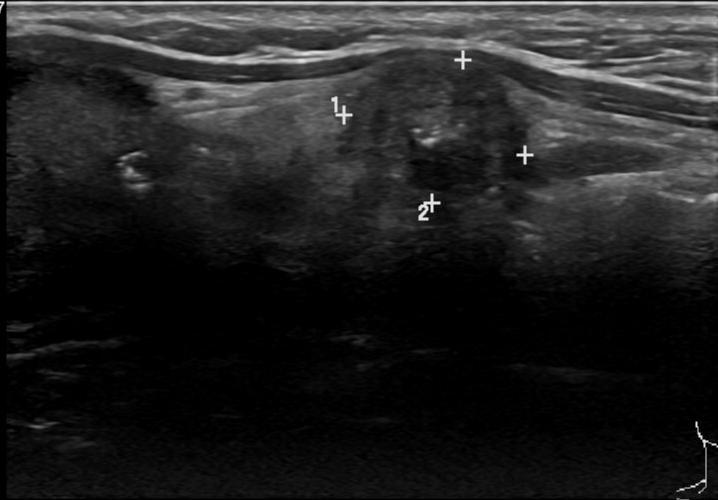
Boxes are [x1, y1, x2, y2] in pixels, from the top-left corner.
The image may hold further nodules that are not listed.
B-mode thyroid ultrasound.
There is a thyroid nodule at [348, 53, 524, 200]. Biopsy showed it to be malignant.